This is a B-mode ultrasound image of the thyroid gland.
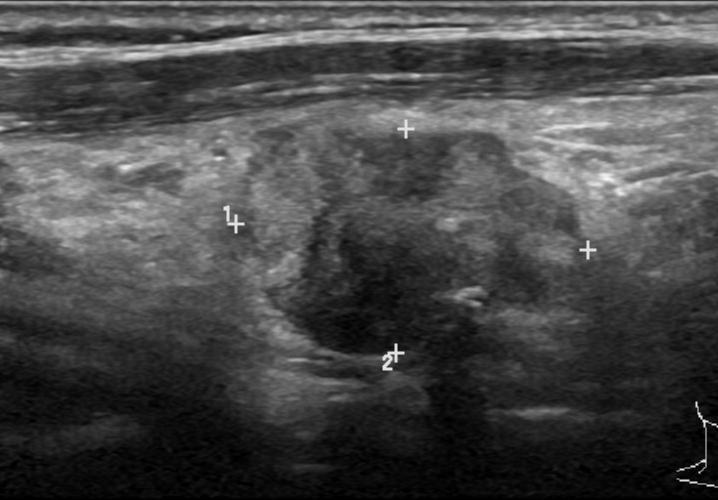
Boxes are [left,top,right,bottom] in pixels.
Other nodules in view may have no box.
{"nodules": [{"box": [232,117,591,362]}], "biopsy": "malignant"}